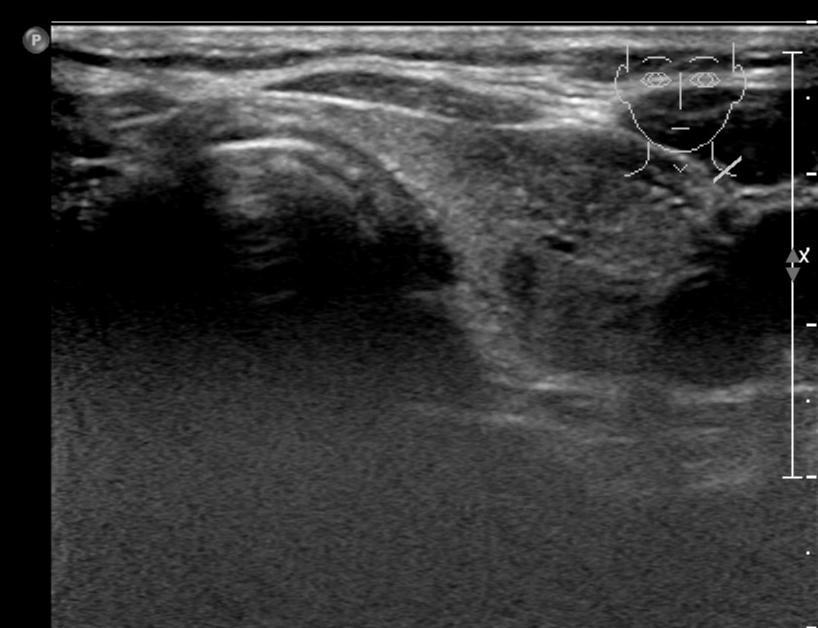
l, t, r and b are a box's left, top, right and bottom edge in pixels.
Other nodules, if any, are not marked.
This is a B-mode ultrasound image of the thyroid gland.
Biopsy result: malignant
Nodule: (l=495, t=232, r=547, b=325)